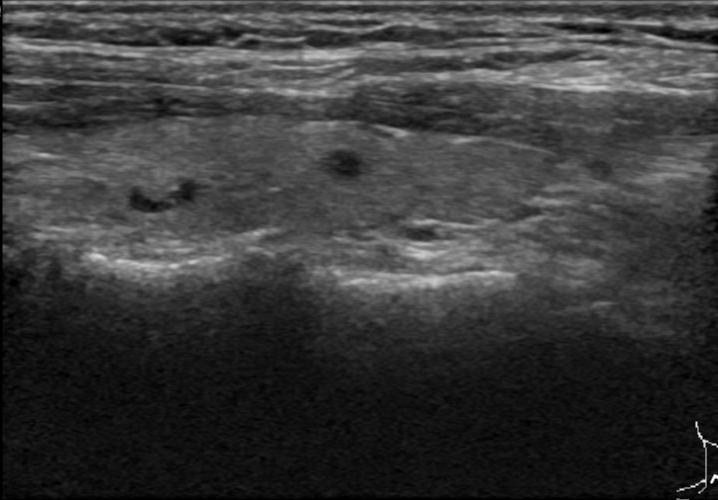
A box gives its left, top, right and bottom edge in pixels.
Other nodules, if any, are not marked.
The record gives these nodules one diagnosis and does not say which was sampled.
B-mode ultrasound of the thyroid.
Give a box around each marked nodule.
Two nodules, left to right: [122, 172, 205, 218]; [312, 139, 369, 190].
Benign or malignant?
Recorded diagnosis for the nodules together: benign.